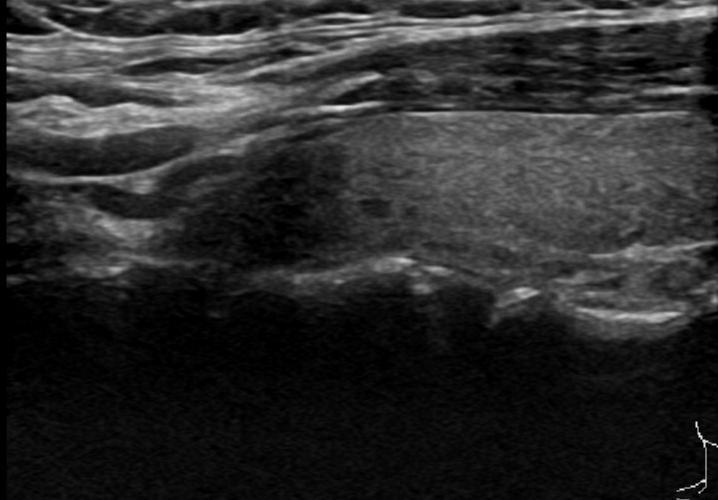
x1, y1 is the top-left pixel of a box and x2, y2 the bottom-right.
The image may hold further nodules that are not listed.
B-mode ultrasound of the thyroid.
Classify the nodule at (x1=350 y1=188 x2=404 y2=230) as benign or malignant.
Biopsy showed a benign nodule.